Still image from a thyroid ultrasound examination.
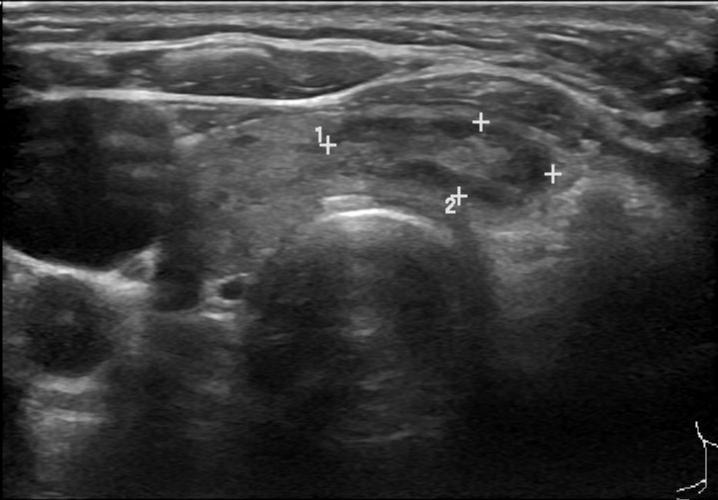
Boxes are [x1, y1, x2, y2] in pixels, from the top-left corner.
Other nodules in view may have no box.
FINDINGS
A thyroid nodule occupies [331, 111, 551, 201].
BIOPSY
Benign.